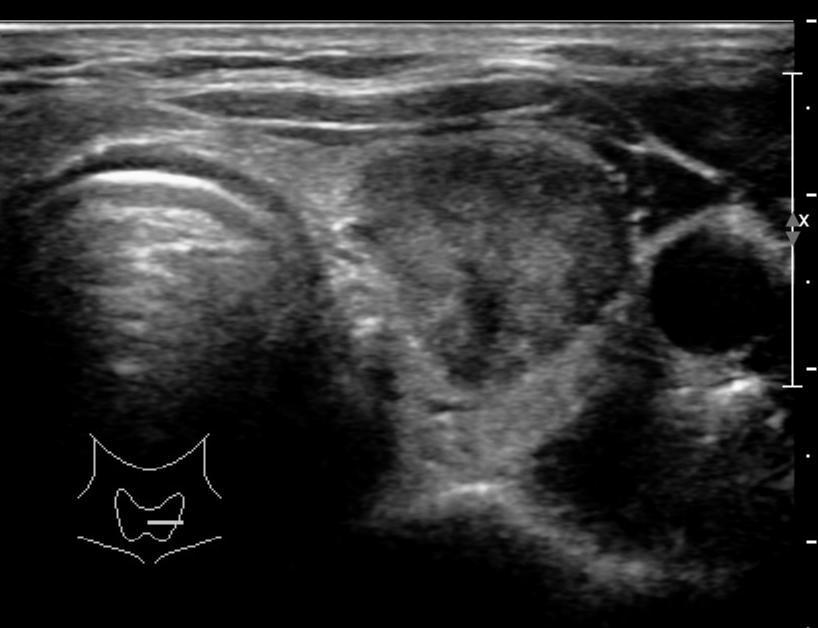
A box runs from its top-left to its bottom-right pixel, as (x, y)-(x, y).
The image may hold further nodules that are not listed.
Neck ultrasound showing the thyroid, grey scale.
A thyroid nodule is seen at (331, 123)-(648, 403). It spans about two fifths of the image width. The biopsy-confirmed diagnosis is malignant.